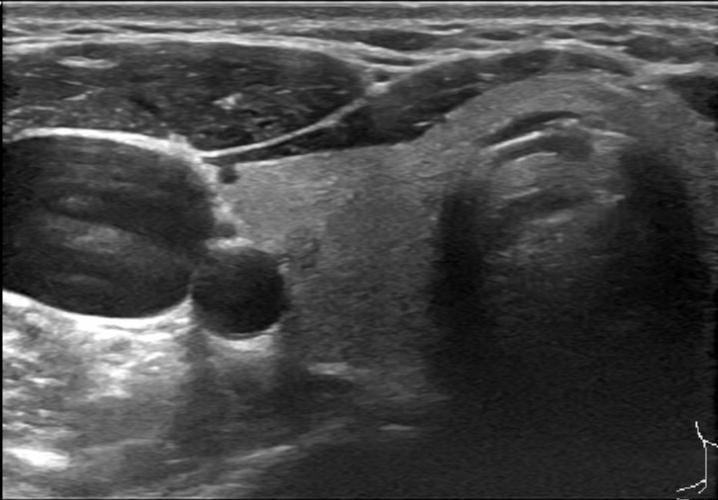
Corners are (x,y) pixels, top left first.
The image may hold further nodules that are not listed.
Thyroid sonogram, B-mode.
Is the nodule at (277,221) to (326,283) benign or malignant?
Benign on biopsy.